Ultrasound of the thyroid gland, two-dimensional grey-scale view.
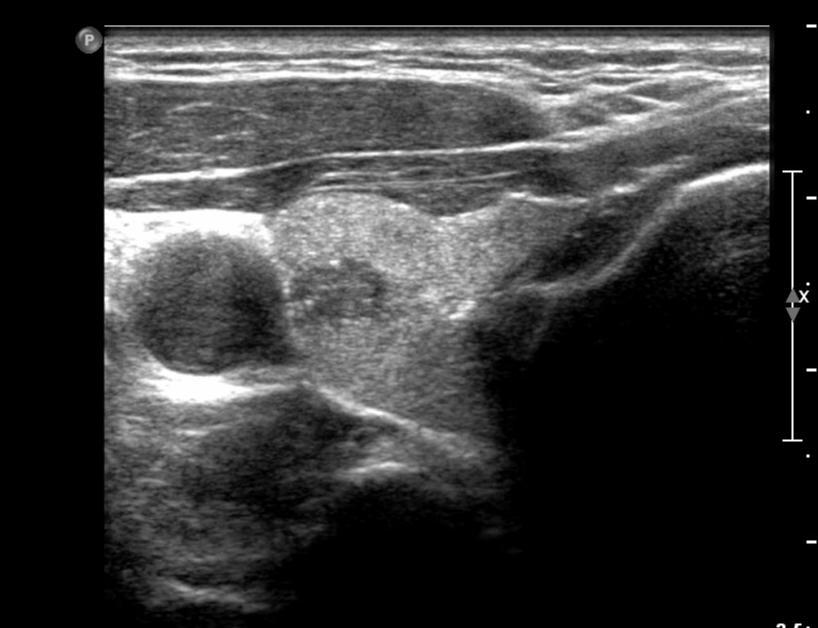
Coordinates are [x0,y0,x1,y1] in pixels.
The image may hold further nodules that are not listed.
Findings: A thyroid nodule is seen at [289,245,404,325].
Pathology: Malignant nodule.